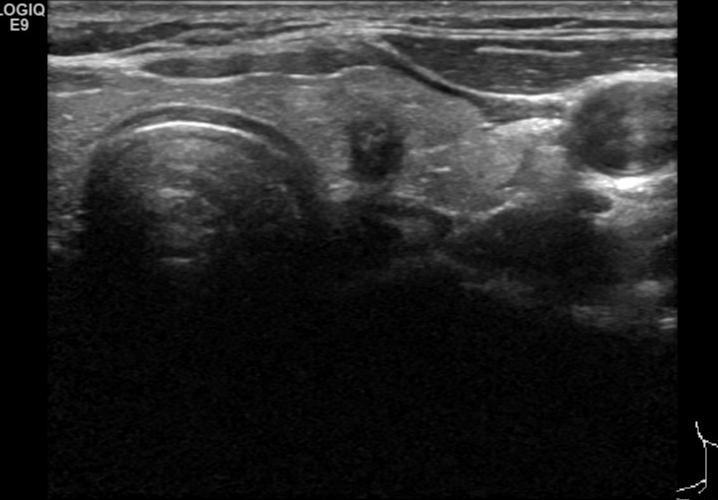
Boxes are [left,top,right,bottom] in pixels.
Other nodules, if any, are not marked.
B-mode thyroid ultrasound.
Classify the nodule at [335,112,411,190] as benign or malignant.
Malignant.